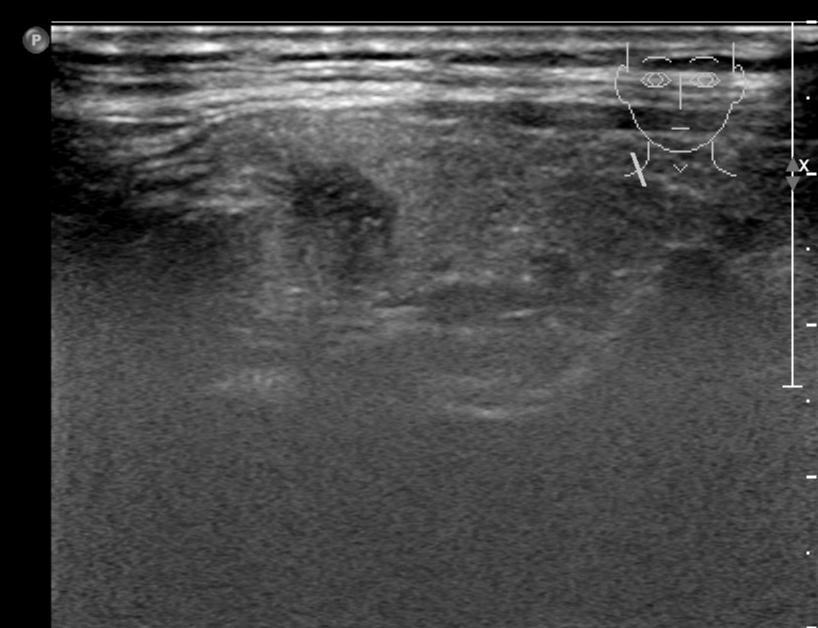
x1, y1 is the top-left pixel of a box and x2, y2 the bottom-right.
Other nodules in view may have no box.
Grey-scale thyroid ultrasound image.
The nodule is at (x1=280 y1=152 x2=409 y2=263). The biopsy-confirmed diagnosis is malignant.